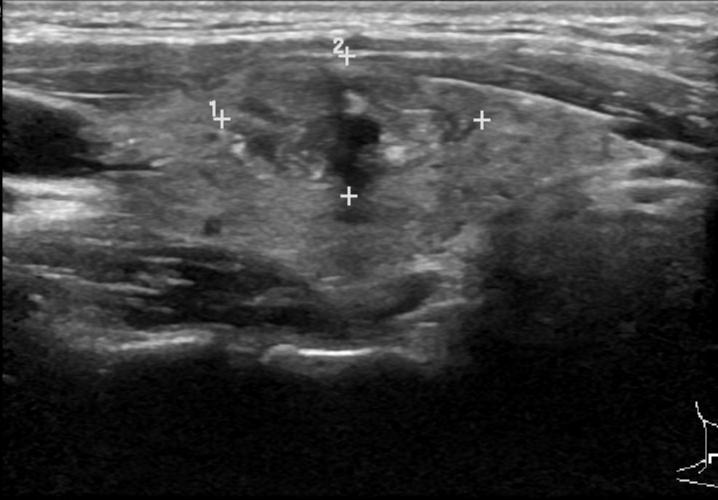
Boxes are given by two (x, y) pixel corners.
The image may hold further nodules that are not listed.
B-mode thyroid ultrasound.
Malignant nodule (biopsy-confirmed): (220, 58)-(478, 194).